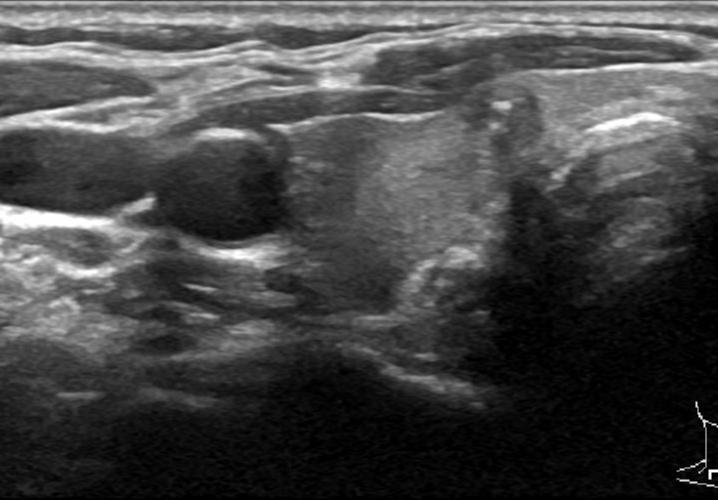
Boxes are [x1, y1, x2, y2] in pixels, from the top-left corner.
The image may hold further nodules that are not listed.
Thyroid sonogram, B-mode.
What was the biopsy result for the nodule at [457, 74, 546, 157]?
Malignant on biopsy.